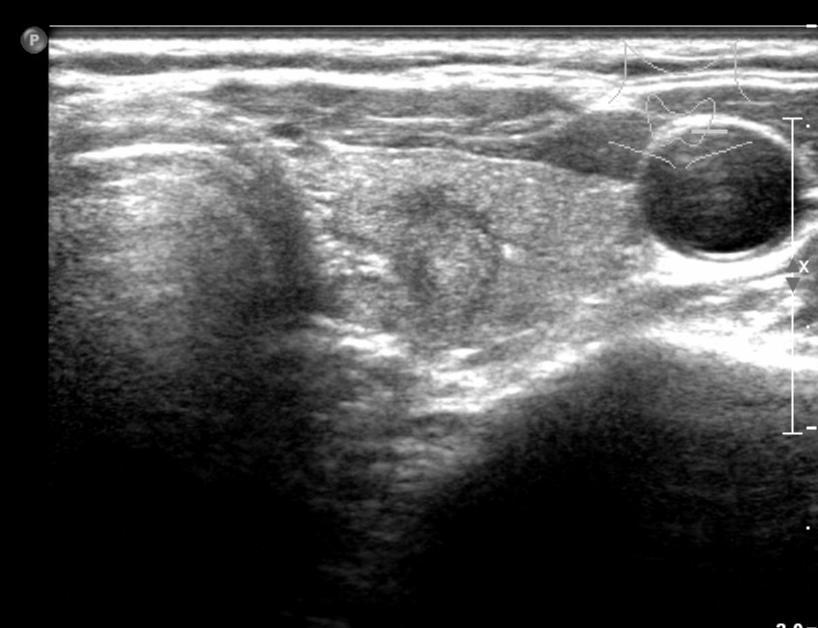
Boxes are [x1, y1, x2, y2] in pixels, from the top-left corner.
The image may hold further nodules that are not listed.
Thyroid sonogram, B-mode.
{"nodules": [{"box": [370, 177, 509, 349]}], "biopsy": "malignant"}